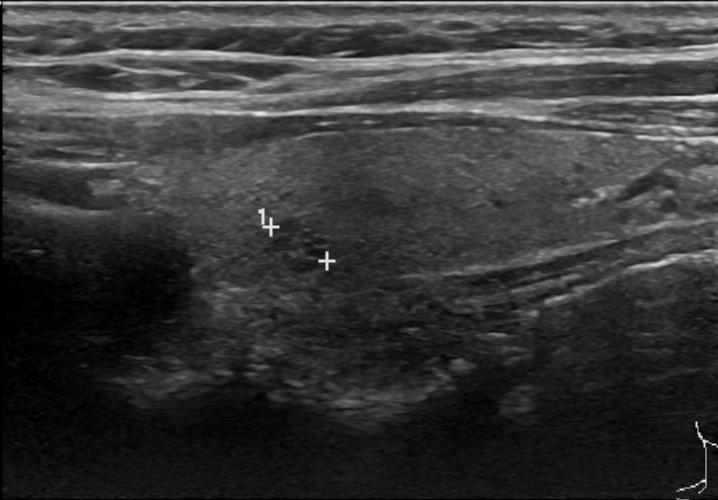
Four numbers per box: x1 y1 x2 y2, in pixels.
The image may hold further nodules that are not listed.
This is a B-mode ultrasound image of the thyroid gland.
Ultrasound: A thyroid nodule is seen at (276 204 319 284).
Biopsy: Benign nodule.